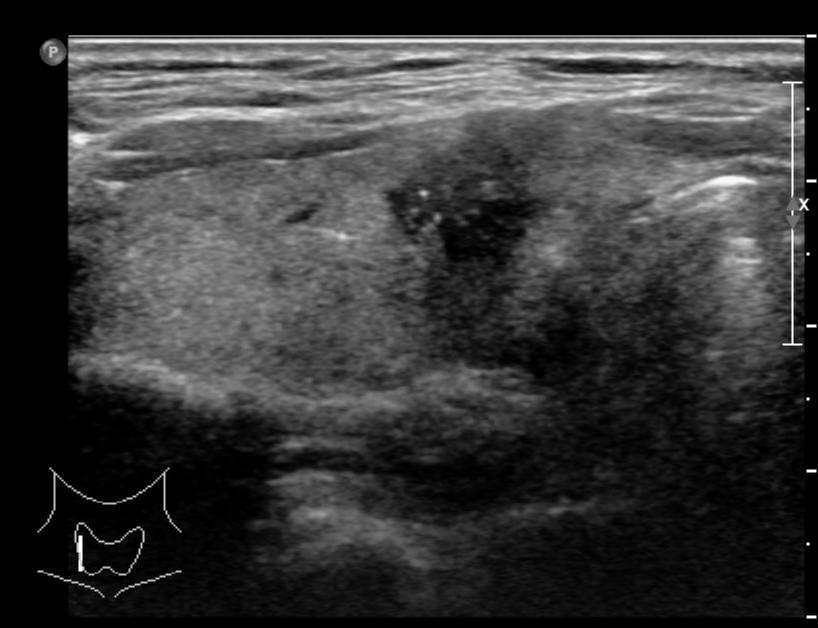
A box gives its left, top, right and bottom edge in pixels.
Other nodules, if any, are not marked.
B-mode thyroid ultrasound.
Finding: A thyroid nodule is seen at [392, 129, 549, 278].
Outcome: Malignant nodule.